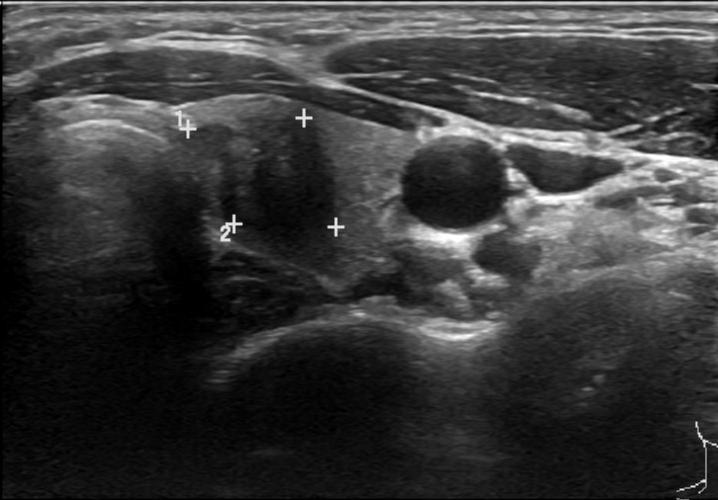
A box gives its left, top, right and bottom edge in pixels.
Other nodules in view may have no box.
B-mode ultrasound of the thyroid.
Malignant nodule (biopsy-confirmed): [191, 106, 342, 244].